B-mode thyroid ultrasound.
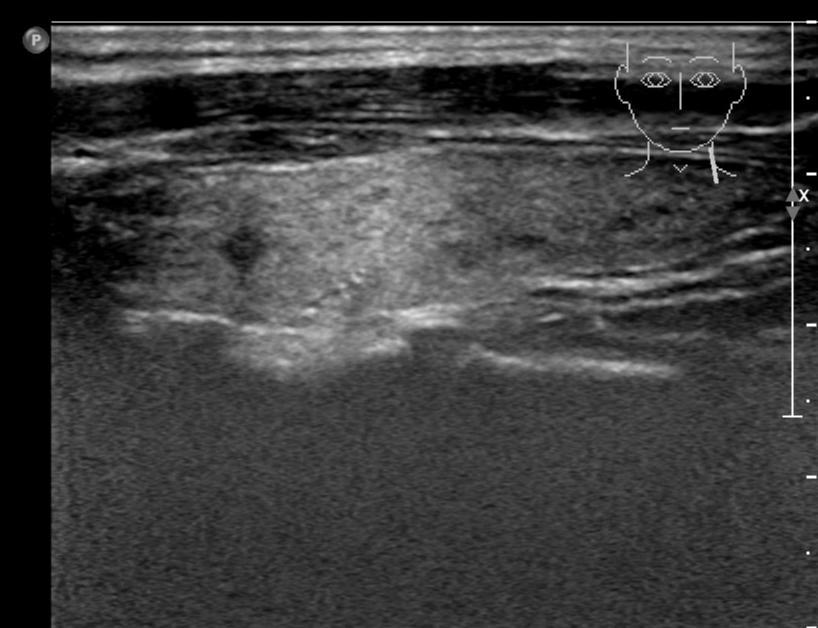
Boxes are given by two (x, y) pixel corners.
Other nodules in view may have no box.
A nodule lies at (211, 215)-(273, 289). The biopsy-confirmed diagnosis is malignant.